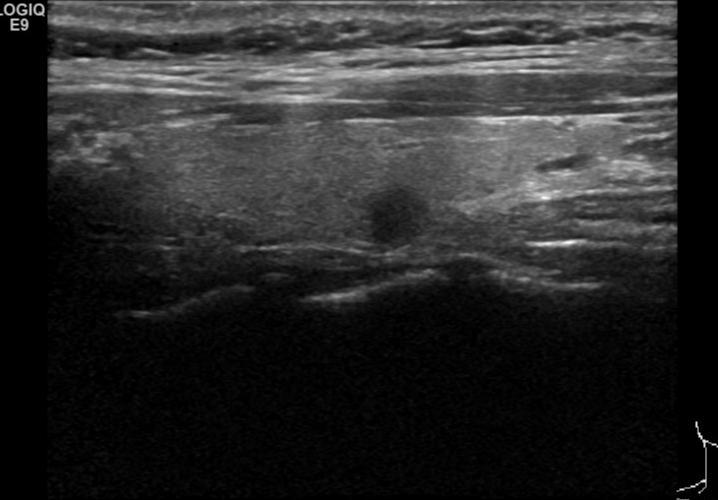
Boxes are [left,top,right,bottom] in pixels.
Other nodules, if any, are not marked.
B-mode thyroid ultrasound.
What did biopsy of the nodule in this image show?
It was malignant on biopsy.
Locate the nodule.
[345,176,438,260]